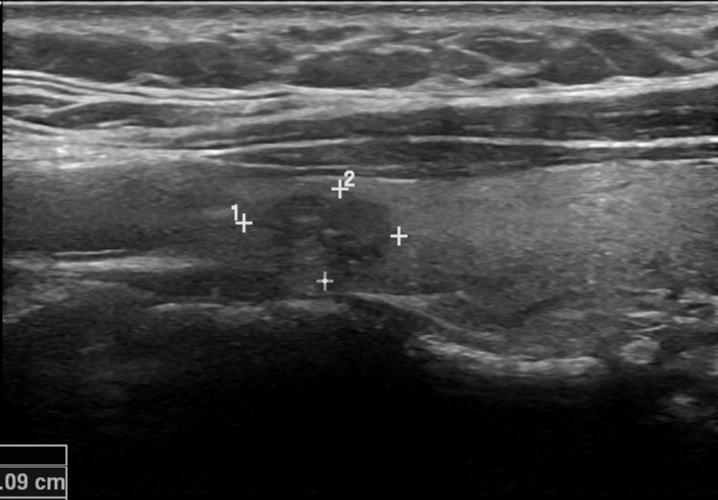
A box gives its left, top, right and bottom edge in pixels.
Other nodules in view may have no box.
Thyroid sonogram, B-mode.
At [247, 187, 394, 276] there is a thyroid nodule that proved malignant on biopsy. It spans about a fifth of the image width.